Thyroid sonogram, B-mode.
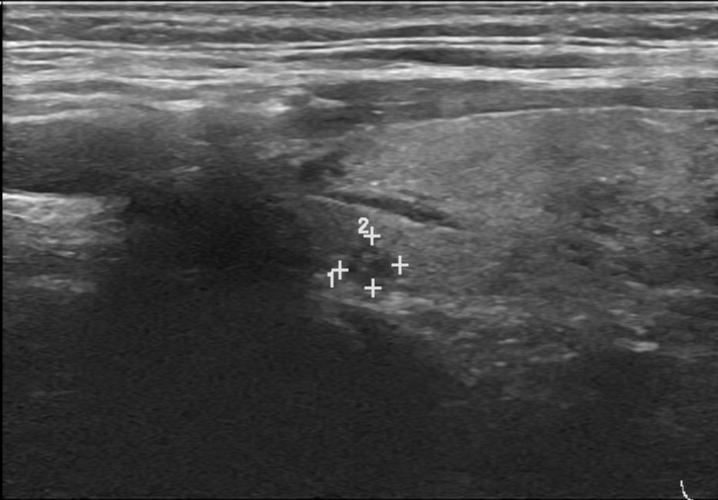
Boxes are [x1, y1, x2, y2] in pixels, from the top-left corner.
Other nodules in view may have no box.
Biopsy result: malignant
Nodule: [346, 240, 389, 280]